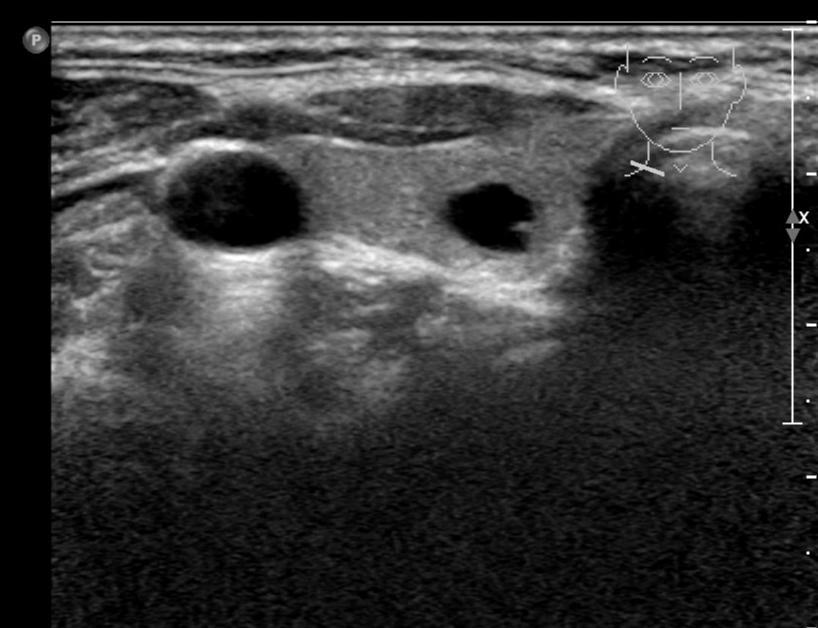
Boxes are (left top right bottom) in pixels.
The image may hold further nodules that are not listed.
Neck ultrasound showing the thyroid, grey scale.
The nodule is at (426 170 551 264). Its width is about a sixth of the image's. Biopsy showed it to be benign.